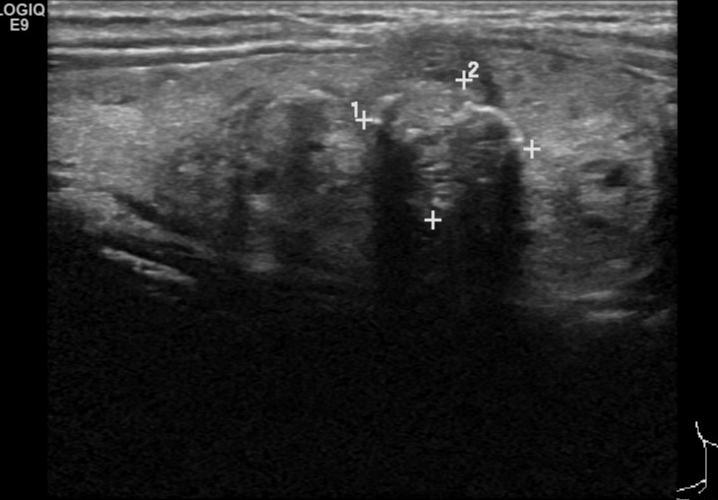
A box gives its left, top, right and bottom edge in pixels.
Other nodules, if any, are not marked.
Grey-scale thyroid ultrasound image.
{"nodules": [{"box": [364, 86, 524, 213]}], "biopsy": "benign"}